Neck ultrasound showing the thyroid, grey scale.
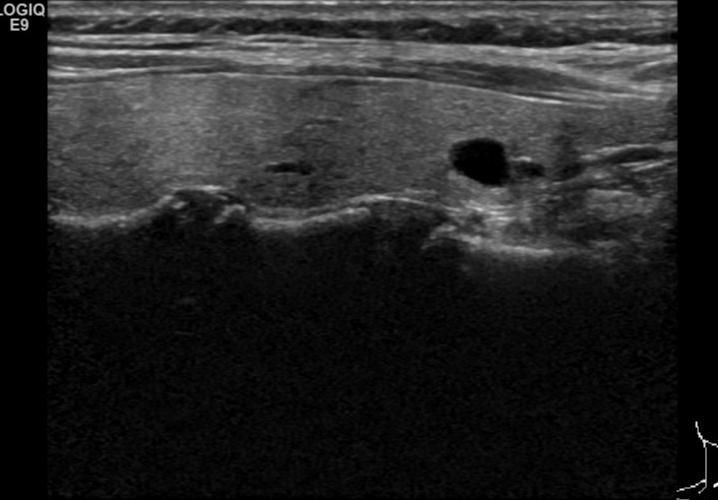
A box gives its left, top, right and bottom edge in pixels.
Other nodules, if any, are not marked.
{"nodules": [{"box": [442, 131, 529, 199]}], "biopsy": "benign"}